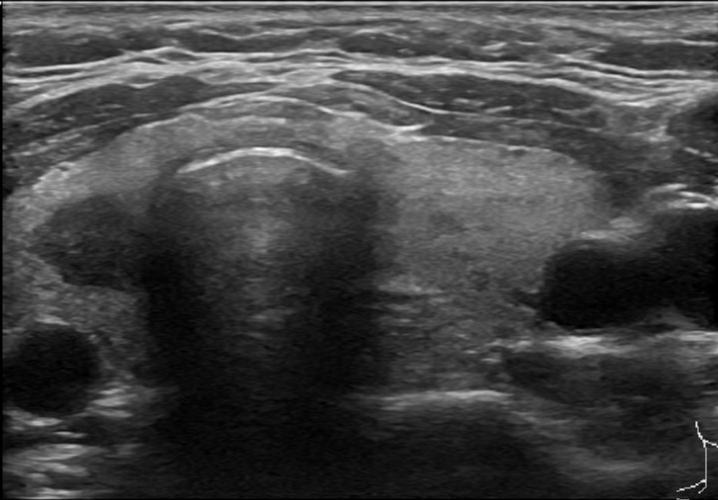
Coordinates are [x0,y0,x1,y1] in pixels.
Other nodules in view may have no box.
B-mode thyroid ultrasound.
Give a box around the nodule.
[30,188,160,306]
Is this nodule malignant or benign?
Malignant.